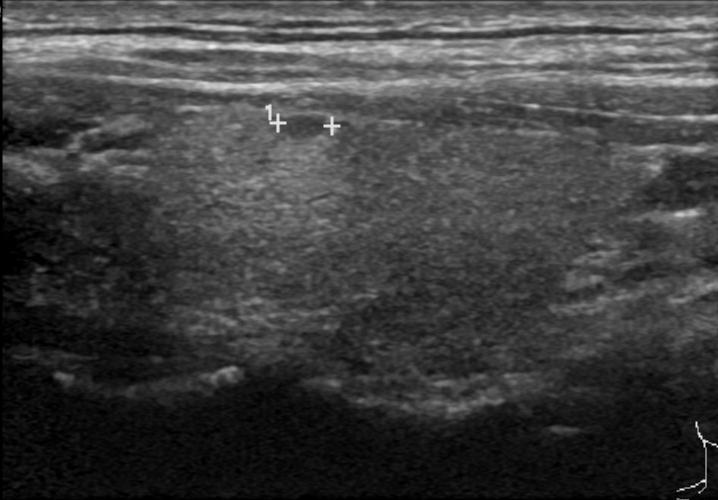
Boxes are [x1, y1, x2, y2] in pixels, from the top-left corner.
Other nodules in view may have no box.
This is a B-mode ultrasound image of the thyroid gland.
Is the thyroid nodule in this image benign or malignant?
Benign on biopsy.
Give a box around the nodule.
At [282, 109, 331, 148].